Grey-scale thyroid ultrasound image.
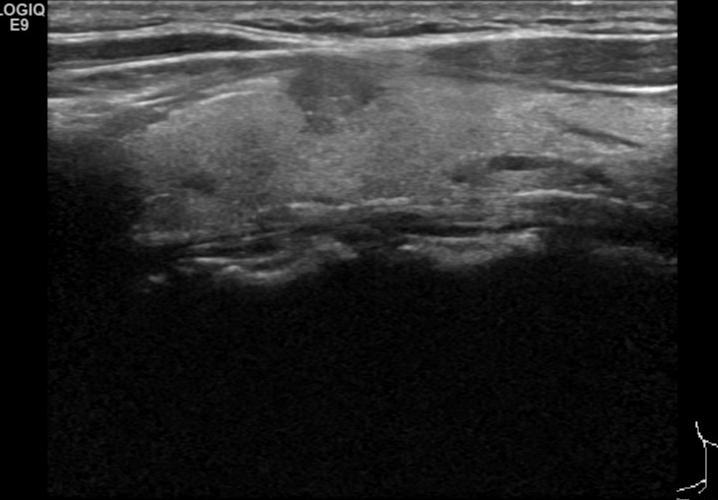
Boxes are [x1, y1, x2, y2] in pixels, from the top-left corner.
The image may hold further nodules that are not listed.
Location: [275, 61, 393, 140]
Pathology: malignant